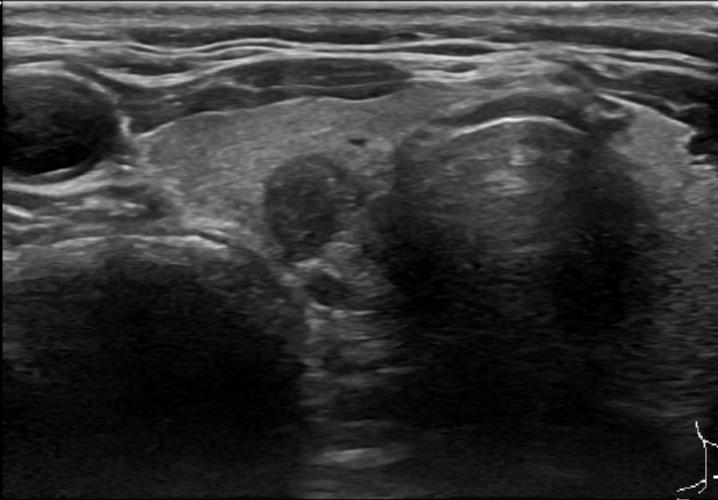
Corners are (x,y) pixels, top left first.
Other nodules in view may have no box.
Thyroid sonogram, B-mode.
Findings: A thyroid nodule is seen at (253,144) to (356,268).
Pathology: Malignant.